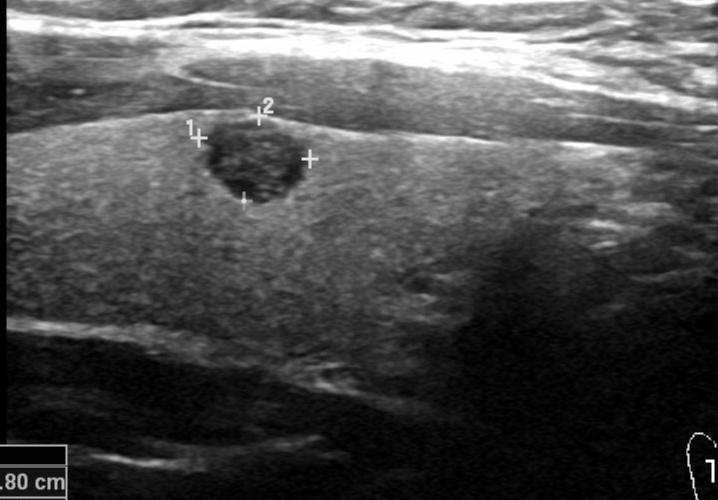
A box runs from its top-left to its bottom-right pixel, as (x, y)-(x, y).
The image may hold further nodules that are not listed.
B-mode ultrasound of the thyroid.
A thyroid nodule occupies (204, 111)-(309, 200). Biopsy showed it to be malignant.